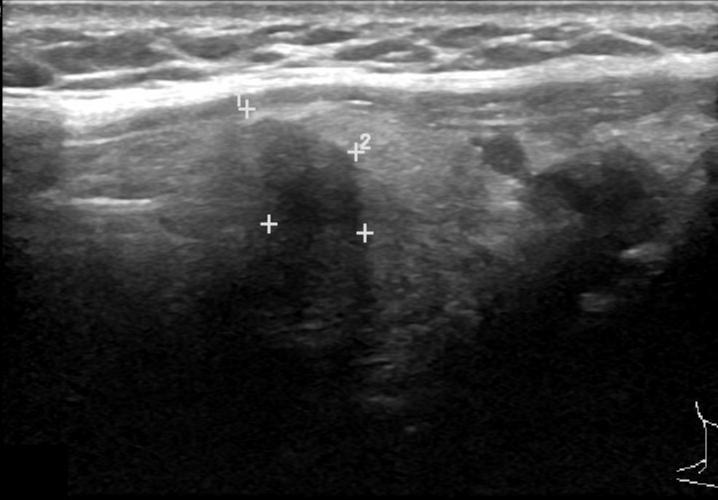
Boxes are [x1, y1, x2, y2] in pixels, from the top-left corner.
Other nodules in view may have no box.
B-mode ultrasound of the thyroid.
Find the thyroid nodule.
[244, 115, 361, 227]
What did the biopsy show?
Malignant on biopsy.